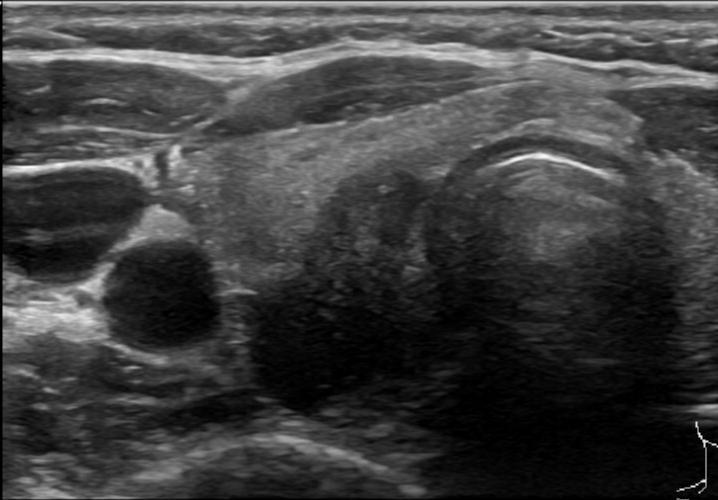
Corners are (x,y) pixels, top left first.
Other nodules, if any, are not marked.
Ultrasound of the thyroid gland, two-dimensional grey-scale view.
At (292,153) to (421,315) there is a thyroid nodule that proved malignant on biopsy.